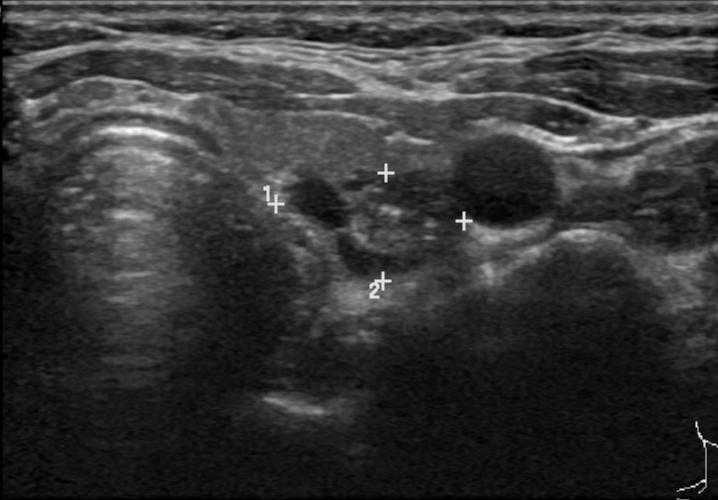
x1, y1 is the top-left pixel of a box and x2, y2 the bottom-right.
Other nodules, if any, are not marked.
B-mode ultrasound of the thyroid.
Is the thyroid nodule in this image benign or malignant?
Biopsy showed a malignant nodule.
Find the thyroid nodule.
(x1=280 y1=156 x2=470 y2=278)